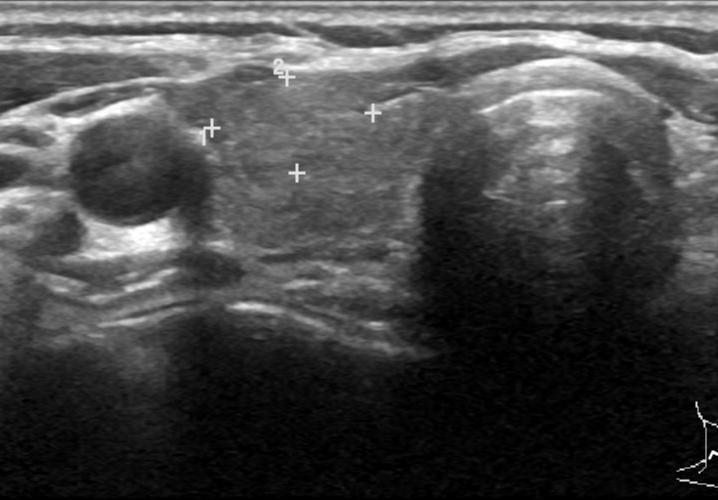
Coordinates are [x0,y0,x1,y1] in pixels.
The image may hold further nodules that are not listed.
Thyroid sonogram, B-mode.
{"nodules": [{"box": [212,71,365,169]}], "biopsy": "benign"}